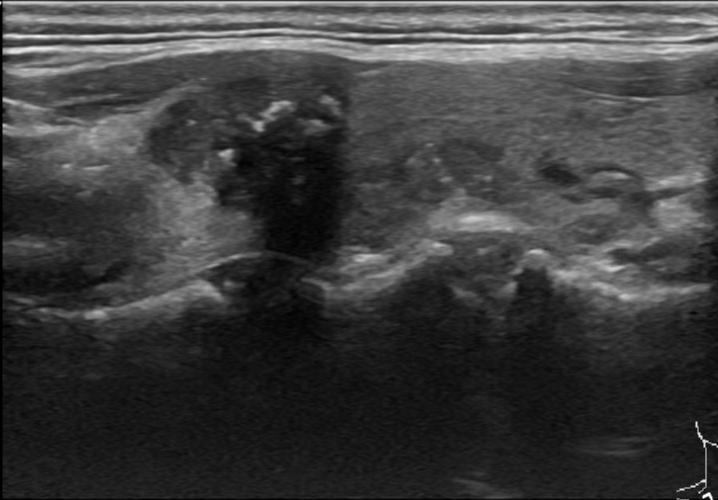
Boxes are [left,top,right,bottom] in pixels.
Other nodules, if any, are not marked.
B-mode ultrasound of the thyroid.
FINDINGS
A nodule lies at [136,59,366,224]. It spans about a third of the image width.
BIOPSY
Malignant nodule.